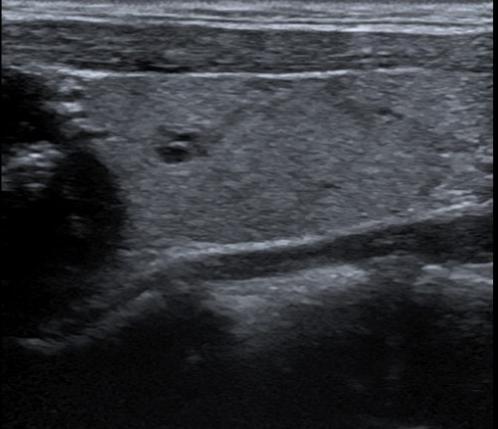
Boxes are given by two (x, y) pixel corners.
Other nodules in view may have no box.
Grey-scale thyroid ultrasound image.
Thyroid nodule at (150, 116)-(208, 167). It spans about an eighth of the image width. It was benign on biopsy.